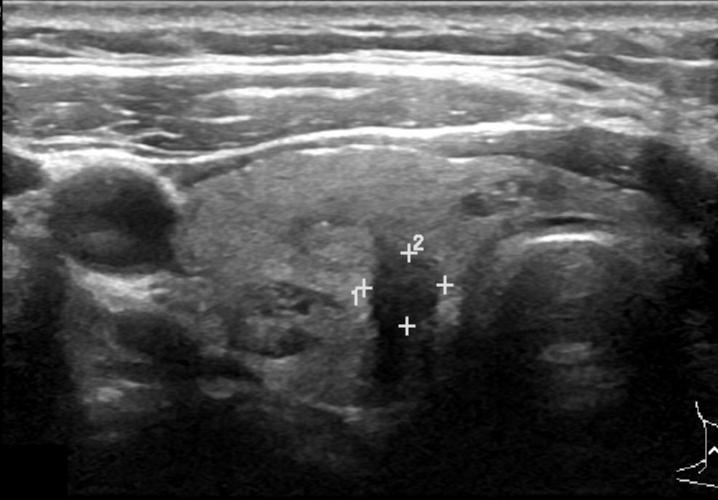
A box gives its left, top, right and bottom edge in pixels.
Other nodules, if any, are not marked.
Still image from a thyroid ultrasound examination.
{"nodules": [{"box": [364, 251, 437, 323]}], "biopsy": "malignant"}